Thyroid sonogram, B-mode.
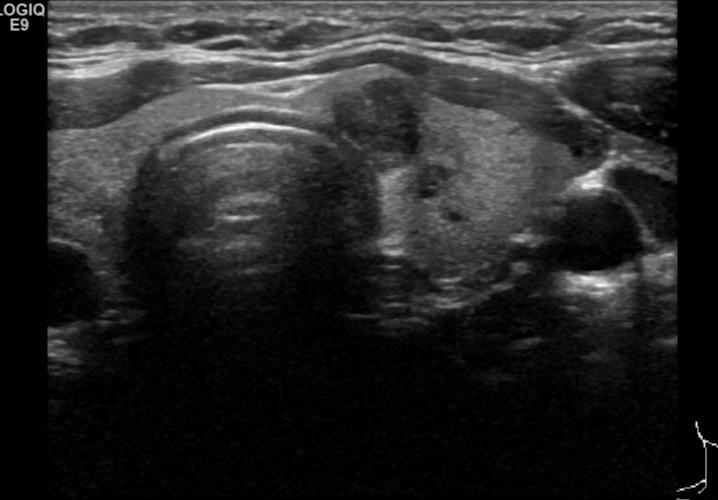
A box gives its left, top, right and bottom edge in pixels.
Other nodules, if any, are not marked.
{"nodules": [{"box": [329, 67, 434, 184]}], "biopsy": "malignant"}